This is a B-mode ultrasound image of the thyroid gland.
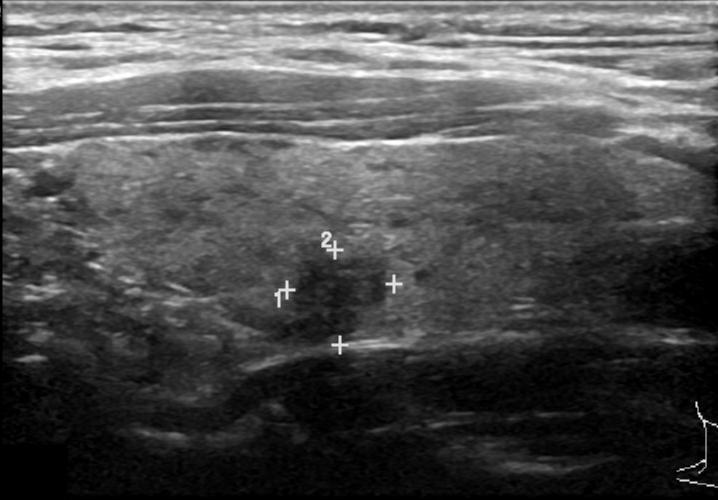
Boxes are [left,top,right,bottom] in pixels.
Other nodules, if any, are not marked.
Nodule: [282,248,390,341]
Biopsy result: malignant